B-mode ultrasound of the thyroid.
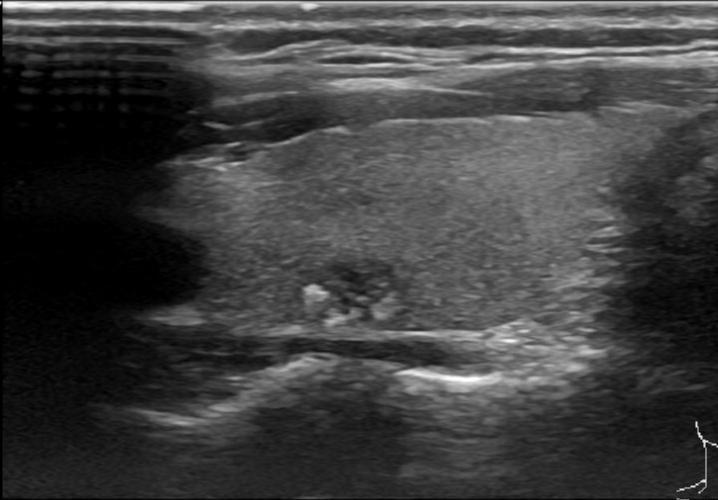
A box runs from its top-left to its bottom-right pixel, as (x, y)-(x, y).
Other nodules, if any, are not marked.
Thyroid nodule at (301, 247)-(417, 317). Biopsy result: malignant.